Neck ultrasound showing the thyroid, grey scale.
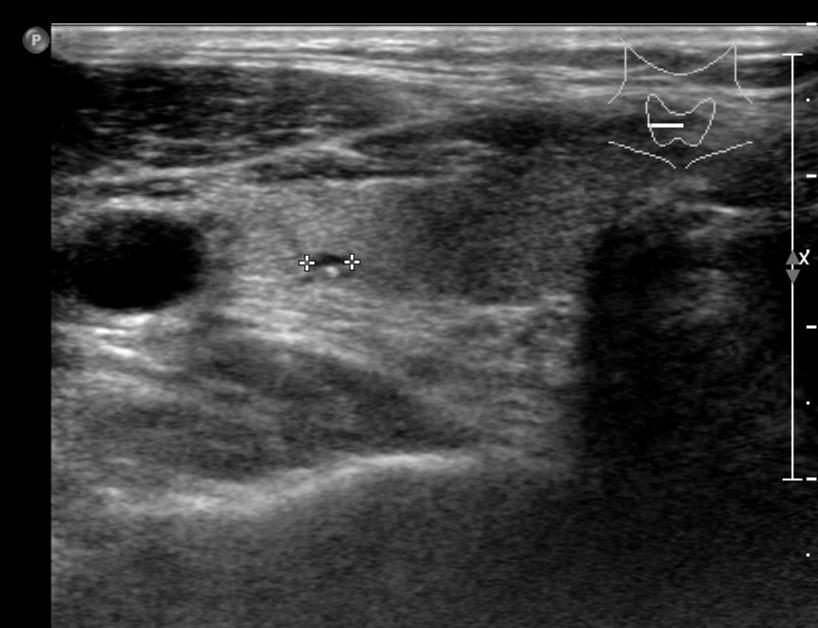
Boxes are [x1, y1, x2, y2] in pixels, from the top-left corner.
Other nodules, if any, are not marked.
Findings: There is a thyroid nodule at [310, 246, 347, 287].
Pathology: Benign nodule.